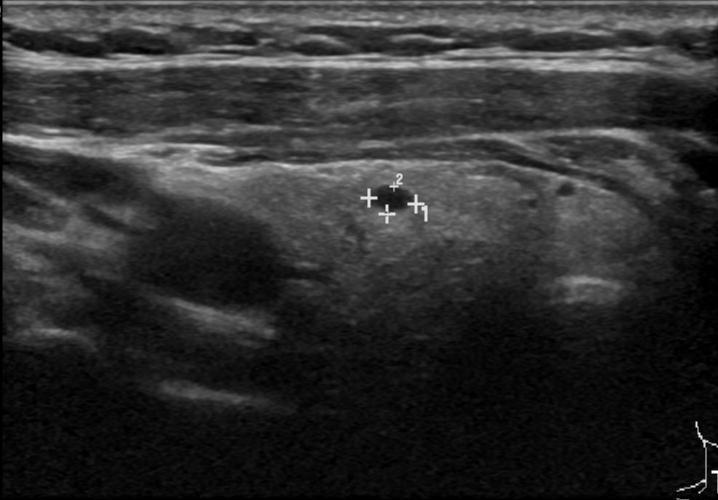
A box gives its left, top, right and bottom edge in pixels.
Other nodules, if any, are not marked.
Still image from a thyroid ultrasound examination.
{"nodules": [{"box": [371, 191, 411, 209]}], "biopsy": "benign"}